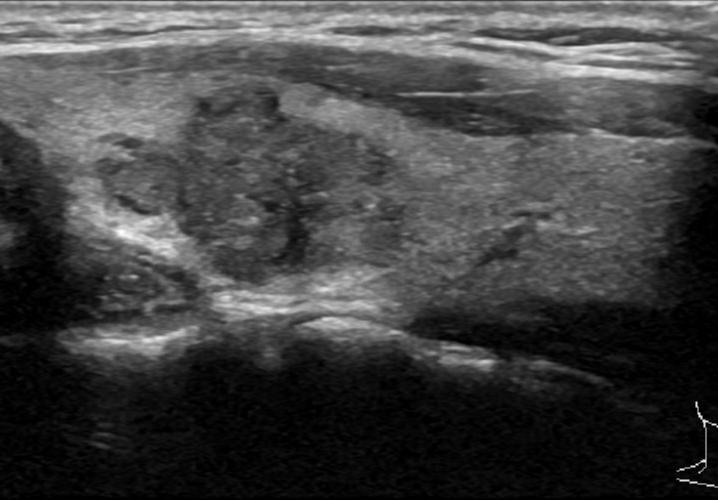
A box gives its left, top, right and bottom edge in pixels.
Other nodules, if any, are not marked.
Thyroid sonogram, B-mode.
A nodule lies at [95, 79, 401, 287]. Its width is about two fifths of the image's. Biopsy result: malignant.